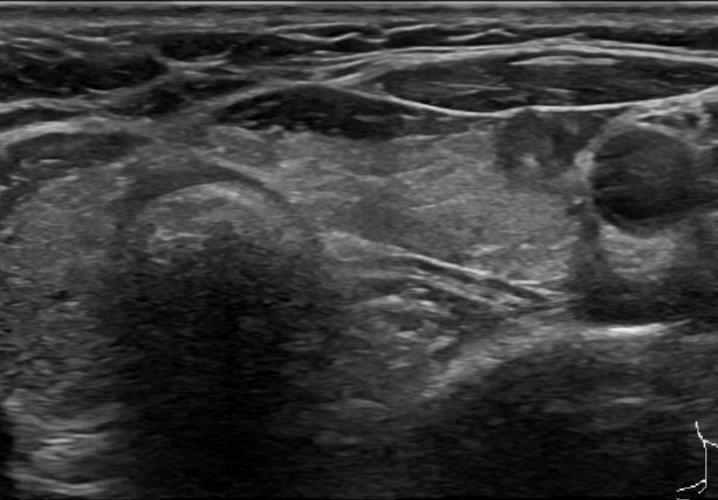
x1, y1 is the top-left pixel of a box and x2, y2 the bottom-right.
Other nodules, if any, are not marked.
This is a B-mode ultrasound image of the thyroid gland.
At (x1=490 y1=103 x2=589 y2=195) there is a thyroid nodule that proved malignant on biopsy.